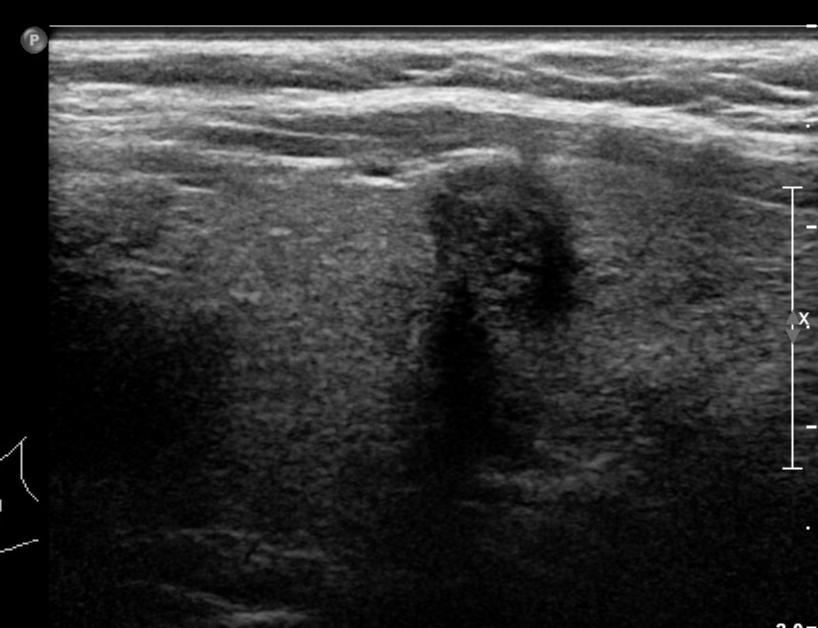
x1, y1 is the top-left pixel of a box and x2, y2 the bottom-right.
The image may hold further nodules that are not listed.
Ultrasound of the thyroid gland, two-dimensional grey-scale view.
Malignant nodule (biopsy-confirmed): (x1=401 y1=141 x2=602 y2=347).